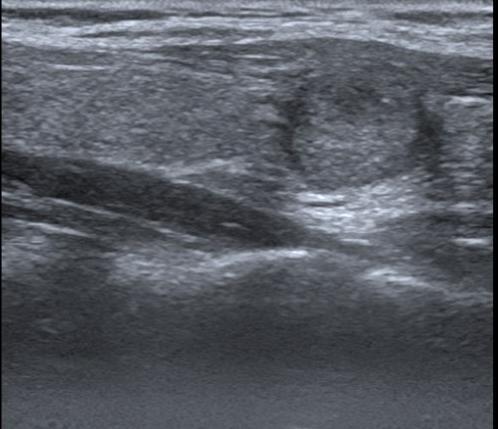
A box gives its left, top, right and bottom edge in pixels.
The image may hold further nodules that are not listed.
B-mode ultrasound of the thyroid.
{"nodules": [{"box": [273, 60, 441, 197]}], "biopsy": "malignant"}